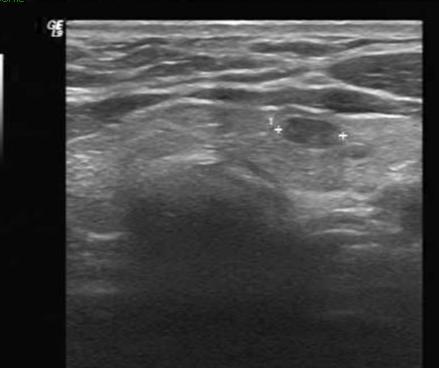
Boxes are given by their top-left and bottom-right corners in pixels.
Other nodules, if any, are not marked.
Neck ultrasound showing the thyroid, grey scale.
Biopsy-proven benign nodule at (281,109) to (337,154).